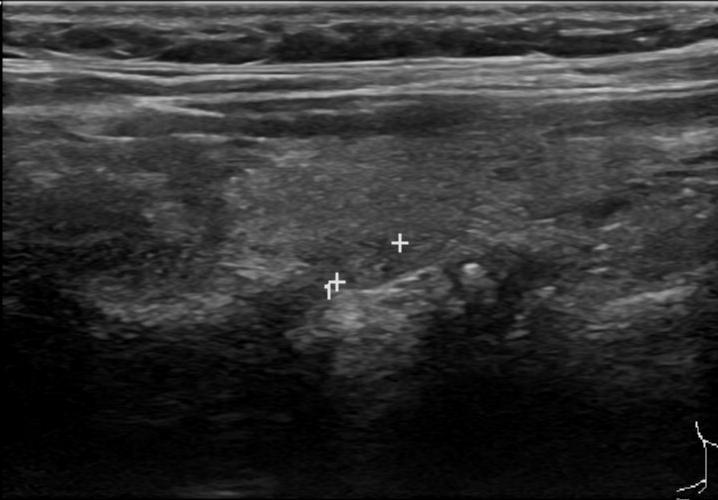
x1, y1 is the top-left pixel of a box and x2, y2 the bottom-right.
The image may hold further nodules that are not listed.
This is a B-mode ultrasound image of the thyroid gland.
Benign nodule (biopsy-confirmed): (x1=338 y1=235 x2=396 y2=301).